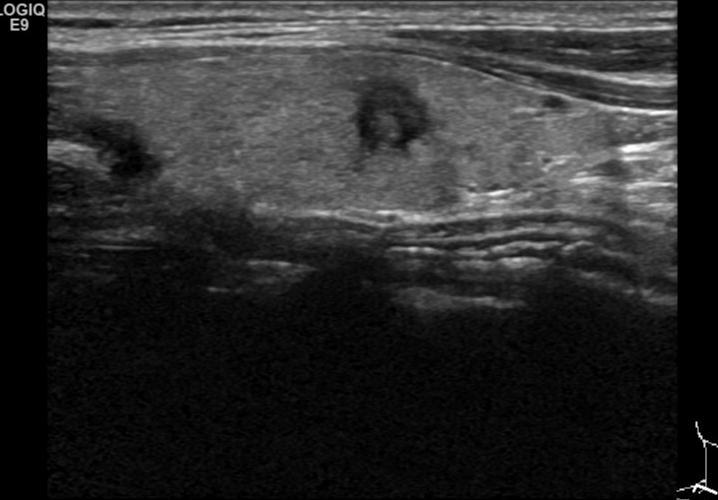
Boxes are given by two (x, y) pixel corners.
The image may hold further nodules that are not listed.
B-mode thyroid ultrasound.
FINDINGS
A thyroid nodule occupies (339, 67)-(442, 161). Its width is about an eighth of the image's.
BIOPSY
Malignant nodule.